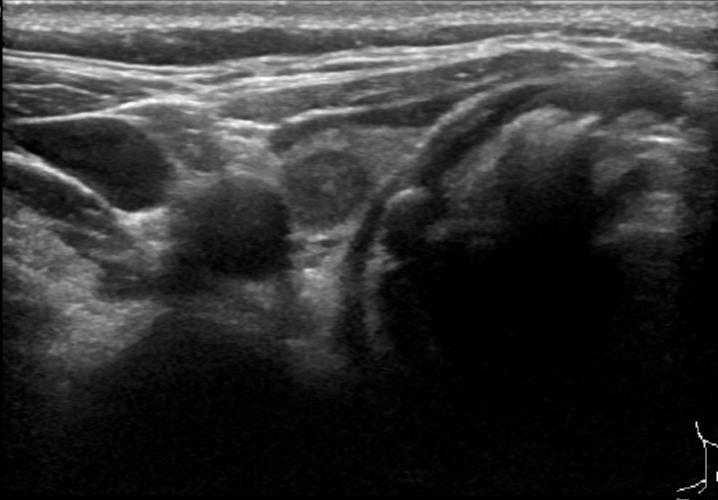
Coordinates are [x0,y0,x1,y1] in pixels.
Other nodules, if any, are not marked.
Still image from a thyroid ultrasound examination.
Findings: A nodule lies at [279,141,376,239].
Pathology: Benign nodule.